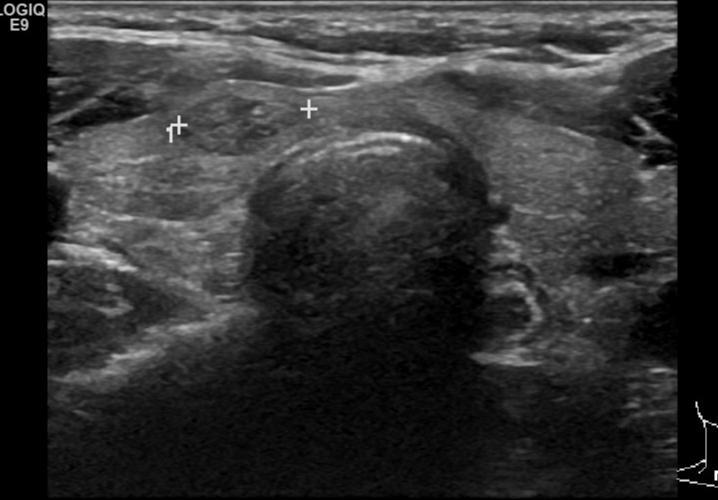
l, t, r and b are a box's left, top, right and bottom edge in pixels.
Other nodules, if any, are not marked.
B-mode thyroid ultrasound.
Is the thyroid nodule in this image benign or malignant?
Benign on biopsy.
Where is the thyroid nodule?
(l=179, t=87, r=302, b=157)